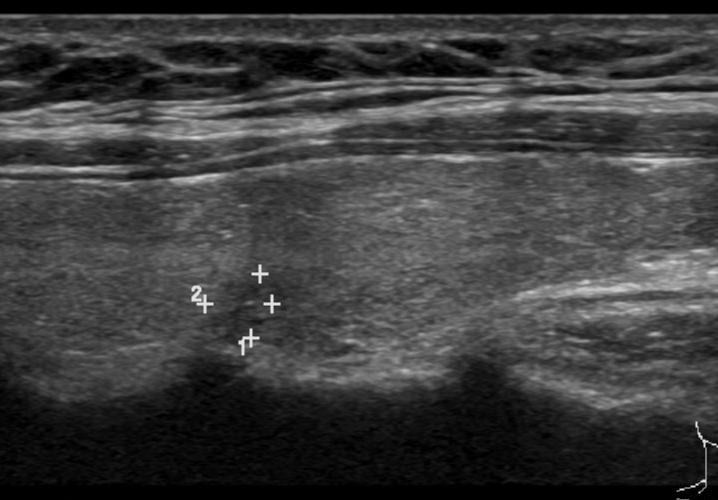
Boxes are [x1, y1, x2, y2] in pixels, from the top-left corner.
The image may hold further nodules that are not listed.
Neck ultrasound showing the thyroid, grey scale.
Finding: A thyroid nodule occupies [198, 272, 268, 347].
Outcome: Malignant.